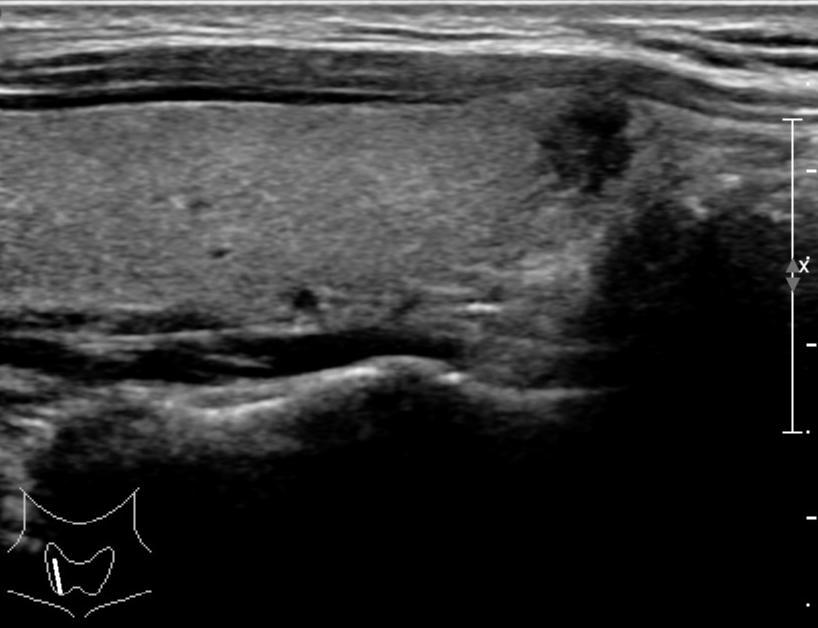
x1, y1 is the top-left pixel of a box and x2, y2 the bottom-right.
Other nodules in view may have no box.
Still image from a thyroid ultrasound examination.
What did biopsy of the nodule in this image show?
Malignant.
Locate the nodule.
The nodule is at (x1=531 y1=81 x2=648 y2=196).